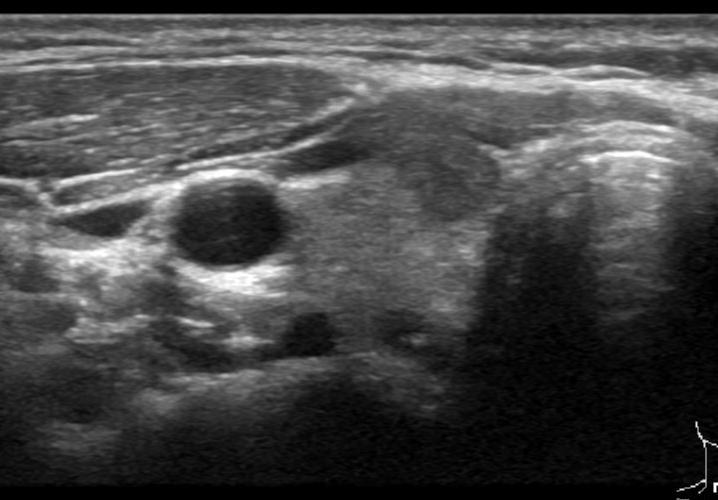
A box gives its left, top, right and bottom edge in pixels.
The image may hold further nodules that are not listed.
Neck ultrasound showing the thyroid, grey scale.
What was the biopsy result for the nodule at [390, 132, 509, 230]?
It was malignant on biopsy.